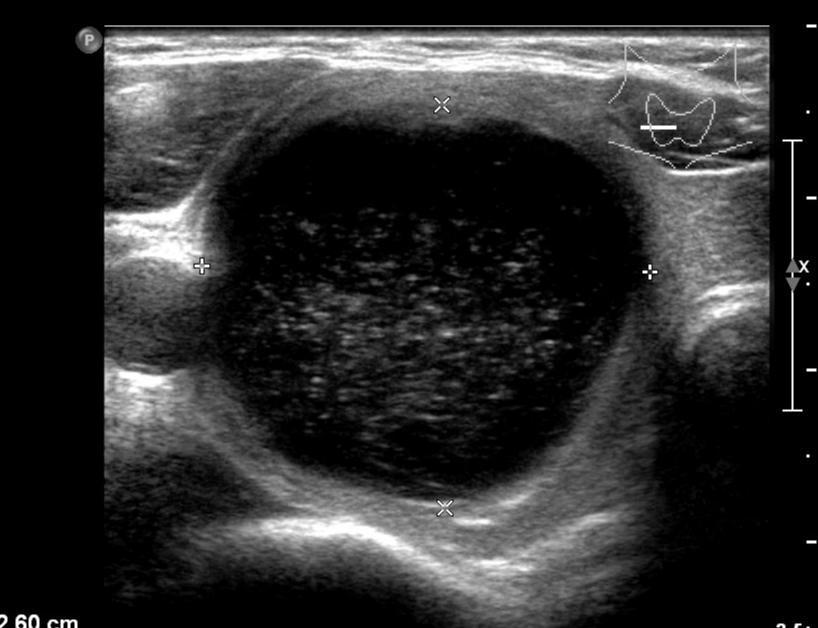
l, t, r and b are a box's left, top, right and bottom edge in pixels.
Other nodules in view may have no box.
Ultrasound of the thyroid gland, two-dimensional grey-scale view.
A thyroid nodule is seen at (l=211, t=96, r=645, b=521). It was benign on biopsy.